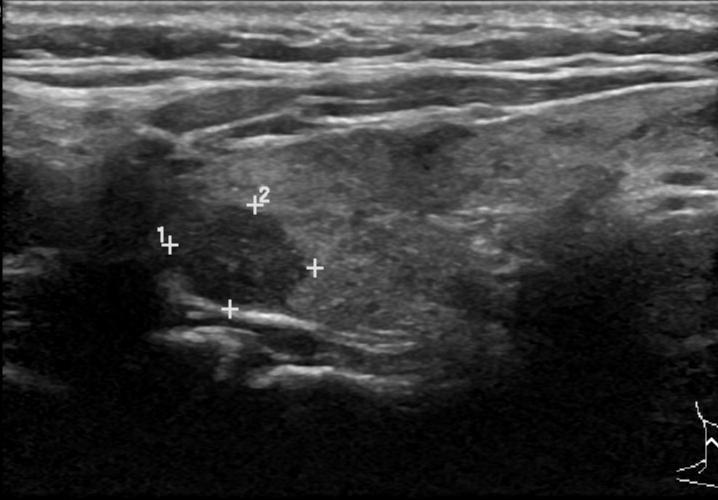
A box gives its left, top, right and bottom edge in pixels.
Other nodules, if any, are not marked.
Neck ultrasound showing the thyroid, grey scale.
{"nodules": [{"box": [170, 198, 307, 316]}], "biopsy": "malignant"}